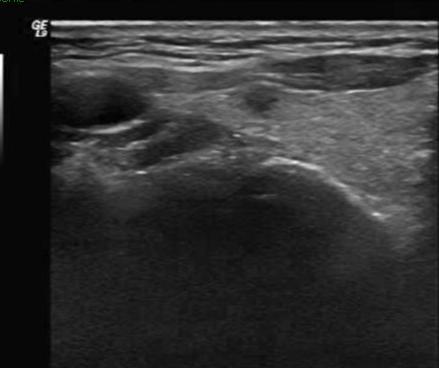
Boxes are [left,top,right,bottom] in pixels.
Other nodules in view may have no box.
Grey-scale thyroid ultrasound image.
At [233,75,286,114] there is a thyroid nodule that proved malignant on biopsy. Its width is about an eighth of the image's.